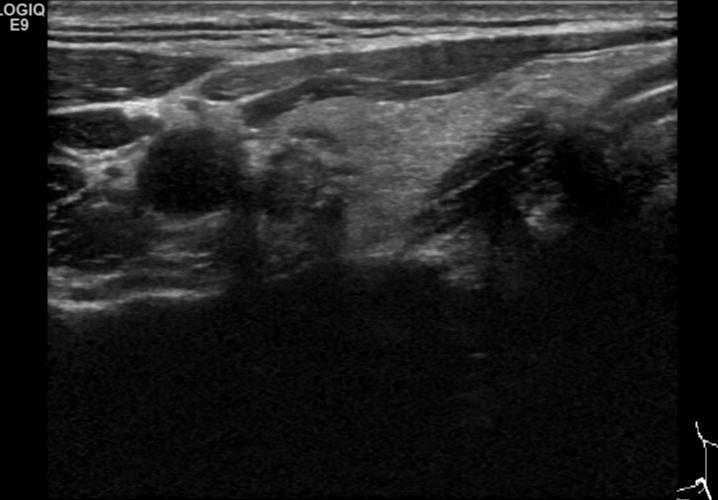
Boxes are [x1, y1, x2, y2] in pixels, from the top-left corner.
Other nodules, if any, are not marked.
Ultrasound of the thyroid gland, two-dimensional grey-scale view.
A nodule lies at [257, 125, 376, 231]. Its width is about a sixth of the image's. The biopsy-confirmed diagnosis is malignant.